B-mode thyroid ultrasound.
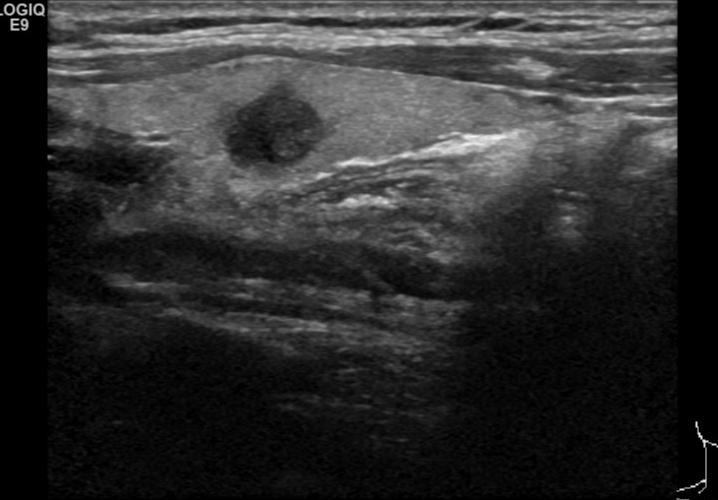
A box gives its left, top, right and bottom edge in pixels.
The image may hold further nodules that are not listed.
Ultrasound: A thyroid nodule is seen at [219, 81, 337, 178].
Biopsy: Malignant.